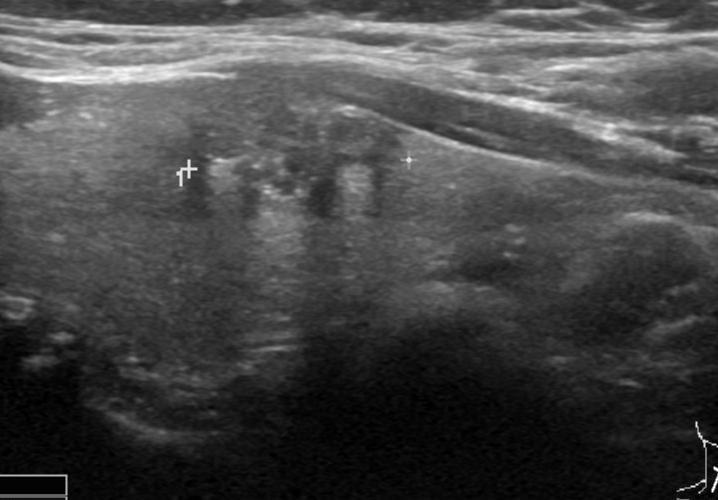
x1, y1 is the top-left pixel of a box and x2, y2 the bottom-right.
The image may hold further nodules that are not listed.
Ultrasound of the thyroid gland, two-dimensional grey-scale view.
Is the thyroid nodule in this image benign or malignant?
Biopsy showed a malignant nodule.
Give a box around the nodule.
The nodule is at (x1=183 y1=99 x2=402 y2=226).